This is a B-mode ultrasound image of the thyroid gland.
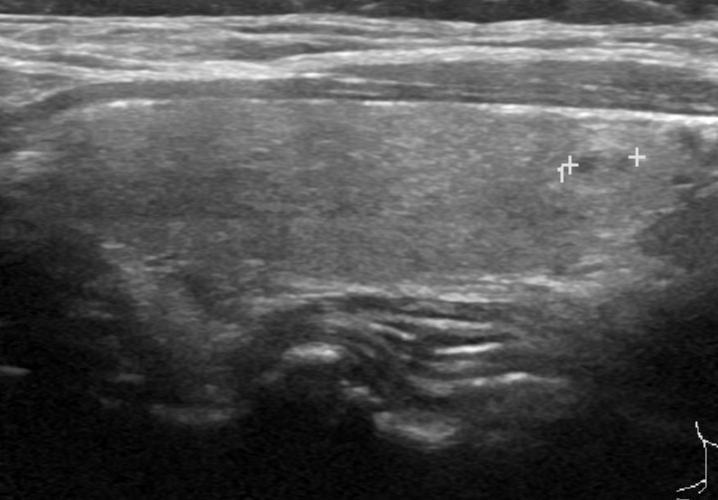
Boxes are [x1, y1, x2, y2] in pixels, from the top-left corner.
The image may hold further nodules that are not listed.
Thyroid nodule at [574, 138, 631, 186]. Biopsy result: benign.